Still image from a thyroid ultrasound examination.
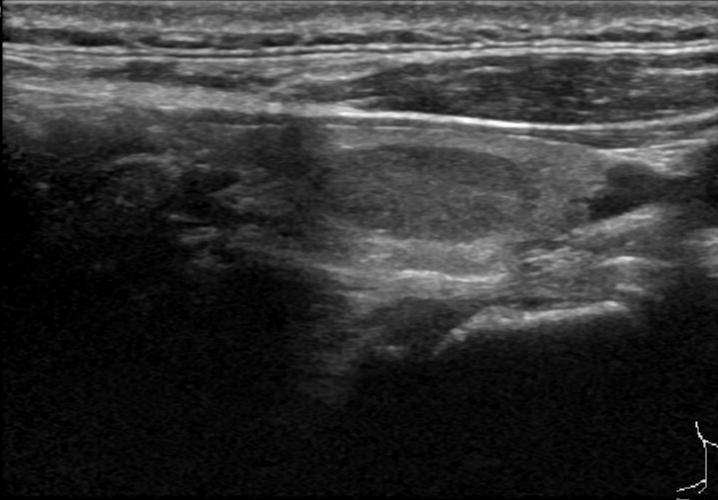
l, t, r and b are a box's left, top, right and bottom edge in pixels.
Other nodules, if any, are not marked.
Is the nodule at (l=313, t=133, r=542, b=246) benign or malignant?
It was malignant on biopsy.